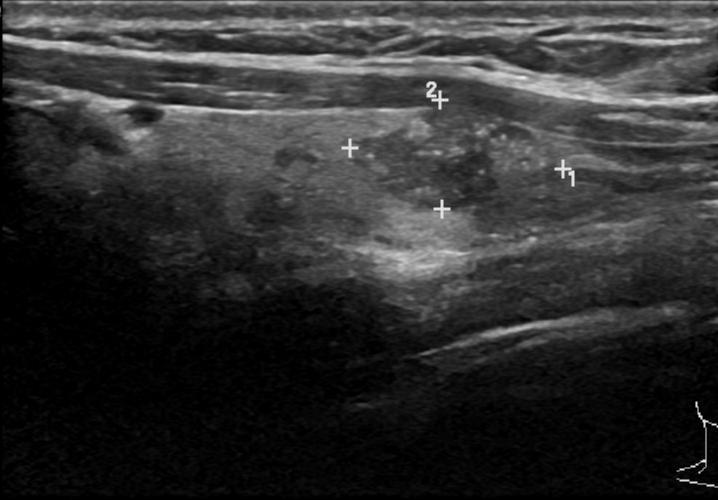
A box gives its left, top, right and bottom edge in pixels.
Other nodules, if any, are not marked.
Ultrasound of the thyroid gland, two-dimensional grey-scale view.
{"nodules": [{"box": [358, 105, 559, 204]}], "biopsy": "malignant"}